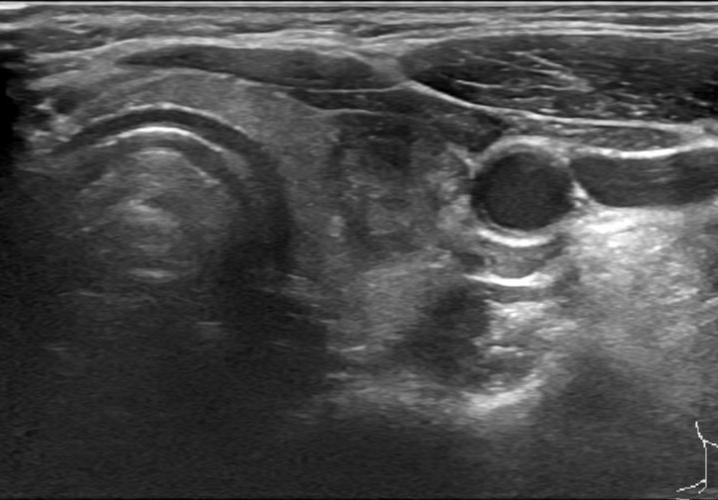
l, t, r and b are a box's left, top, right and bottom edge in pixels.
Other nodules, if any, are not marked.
Still image from a thyroid ultrasound examination.
Findings: Thyroid nodule at (l=308, t=103, r=469, b=277).
Pathology: Malignant nodule.